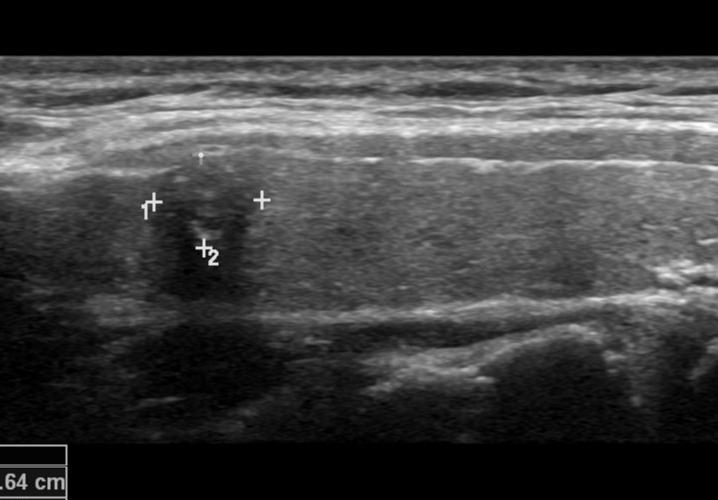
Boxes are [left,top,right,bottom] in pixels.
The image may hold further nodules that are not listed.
This is a B-mode ultrasound image of the thyroid gland.
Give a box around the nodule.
The nodule is at [152,159,257,243].
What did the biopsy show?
Biopsy showed a malignant nodule.